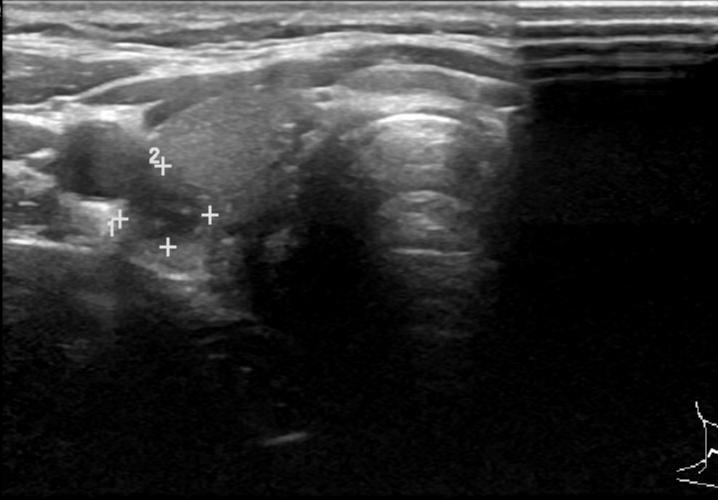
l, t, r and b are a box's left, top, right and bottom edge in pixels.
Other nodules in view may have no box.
Ultrasound of the thyroid gland, two-dimensional grey-scale view.
Biopsy-proven malignant nodule at (l=122, t=168, r=204, b=235).